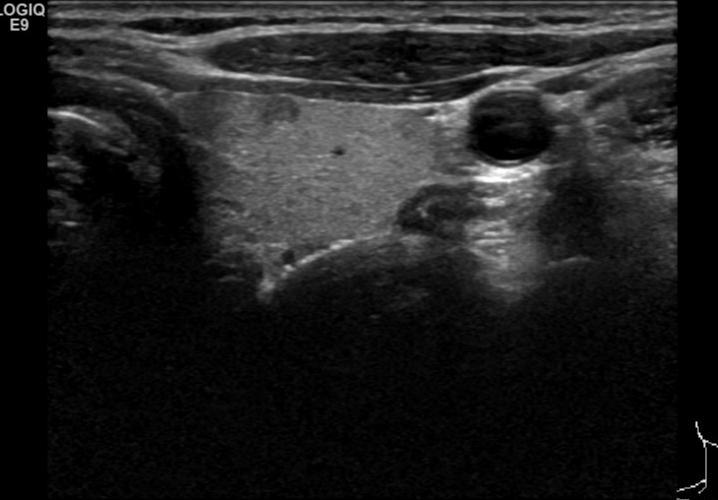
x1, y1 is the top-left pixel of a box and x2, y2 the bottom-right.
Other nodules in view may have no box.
Neck ultrasound showing the thyroid, grey scale.
nodule box: (x1=258 y1=90 x2=308 y2=133)
biopsy: benign